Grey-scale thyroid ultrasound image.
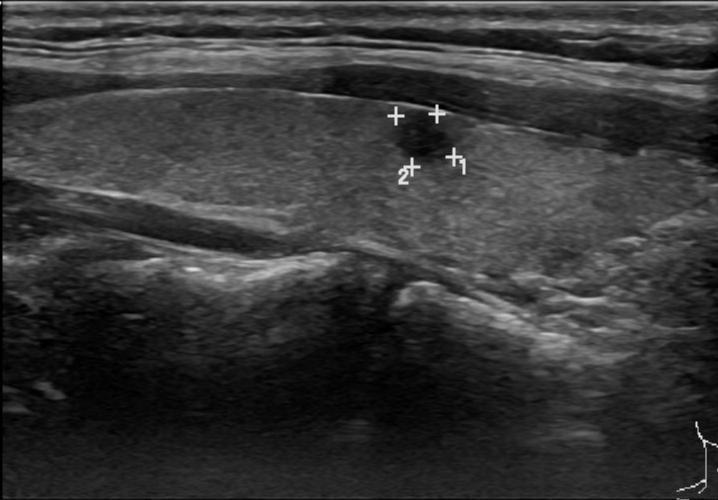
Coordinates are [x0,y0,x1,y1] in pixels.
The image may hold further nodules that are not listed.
Malignant nodule (biopsy-confirmed): [388,109,452,166]. Its width is under a tenth of the image's.